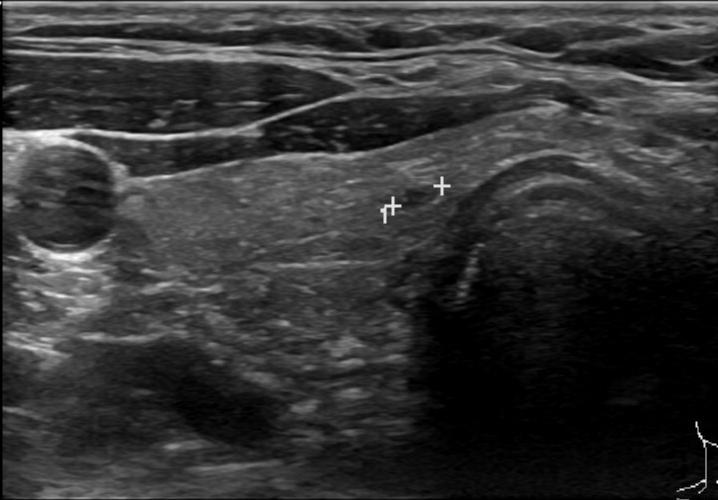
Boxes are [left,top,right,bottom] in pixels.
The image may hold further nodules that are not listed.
B-mode thyroid ultrasound.
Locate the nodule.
The nodule is at [393,185,440,217].
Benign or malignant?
Benign.